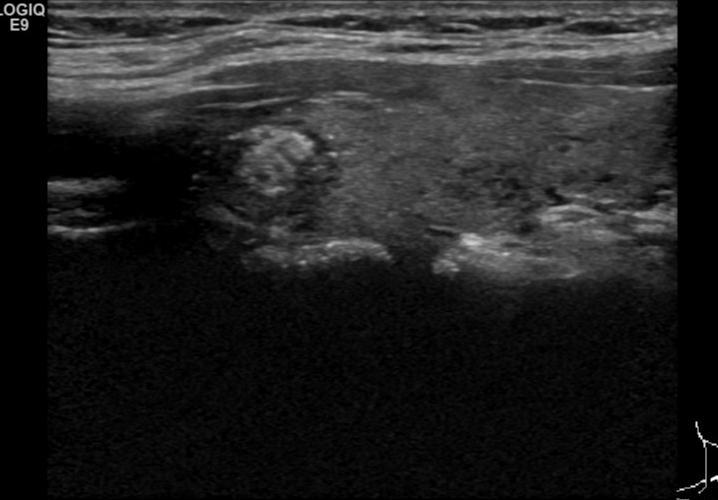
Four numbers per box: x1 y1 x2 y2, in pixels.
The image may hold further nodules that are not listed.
Thyroid sonogram, B-mode.
At (219 114 332 212) there is a thyroid nodule that proved malignant on biopsy. Its width is about a sixth of the image's.